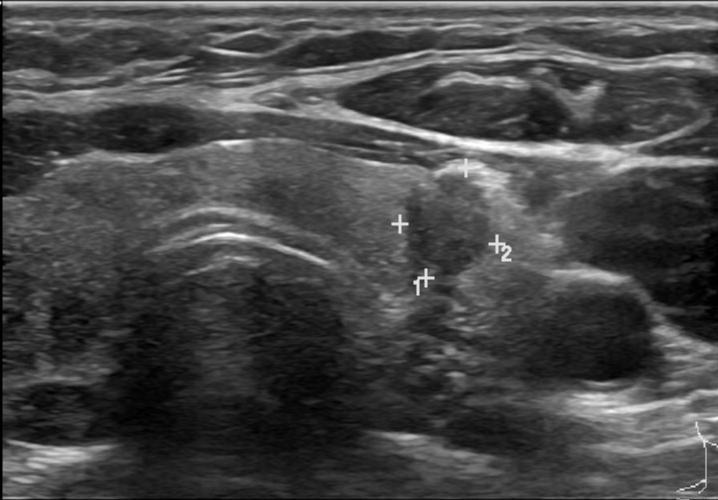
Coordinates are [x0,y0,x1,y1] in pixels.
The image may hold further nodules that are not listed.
B-mode ultrasound of the thyroid.
Biopsy result: malignant
Nodule: [402,158,494,275]